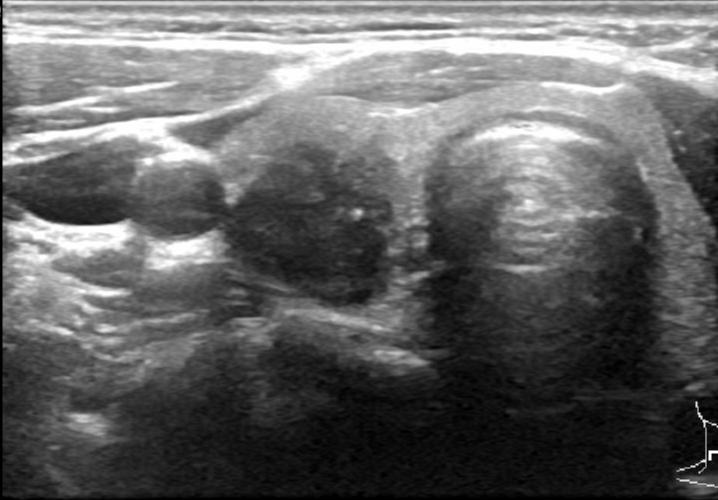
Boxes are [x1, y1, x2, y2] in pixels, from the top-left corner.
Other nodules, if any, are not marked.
Grey-scale thyroid ultrasound image.
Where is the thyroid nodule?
The nodule is at [225, 135, 400, 314].
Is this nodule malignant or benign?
Malignant on biopsy.